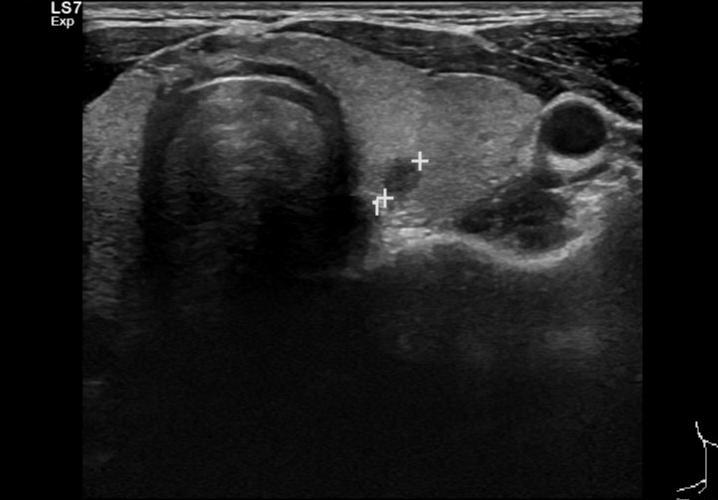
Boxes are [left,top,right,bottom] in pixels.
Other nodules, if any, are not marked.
Still image from a thyroid ultrasound examination.
Findings: A thyroid nodule is seen at [382,154,419,202].
Pathology: Benign nodule.